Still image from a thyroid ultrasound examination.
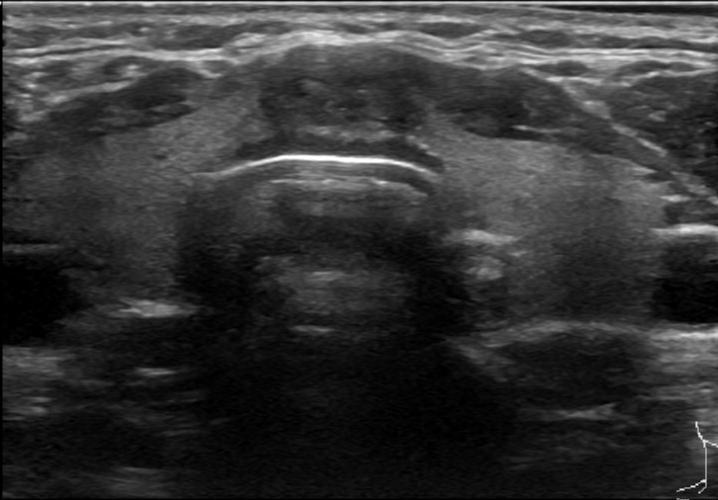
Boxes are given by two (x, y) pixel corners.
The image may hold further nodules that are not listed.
Biopsy-proven malignant nodule at (251, 35)-(428, 144). It spans about a quarter of the image width.